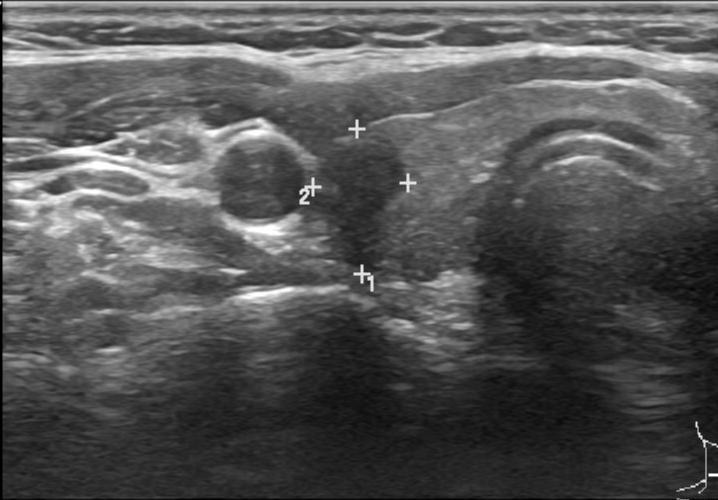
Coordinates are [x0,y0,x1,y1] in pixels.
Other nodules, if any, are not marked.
Thyroid sonogram, B-mode.
A thyroid nodule occupies [313,127,404,268]. Biopsy showed it to be malignant.